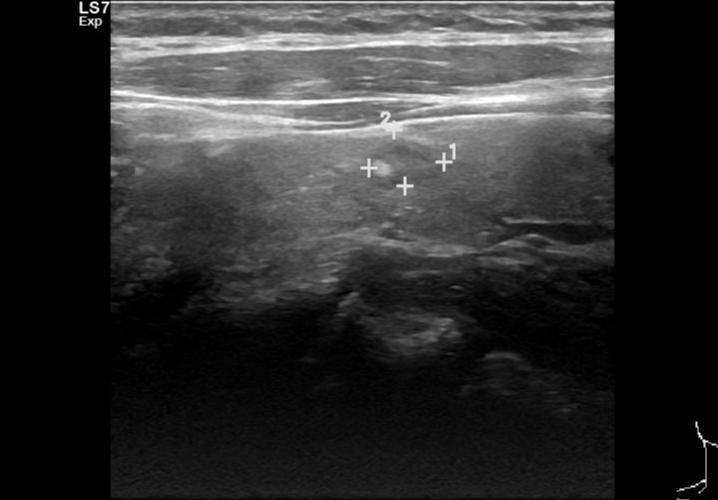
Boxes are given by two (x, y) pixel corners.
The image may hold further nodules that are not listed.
B-mode ultrasound of the thyroid.
At (367, 139)-(440, 180) there is a thyroid nodule that proved benign on biopsy.